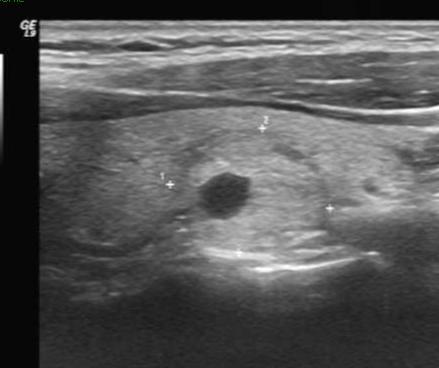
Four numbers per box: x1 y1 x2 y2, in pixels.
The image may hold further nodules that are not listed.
B-mode thyroid ultrasound.
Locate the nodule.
(171 130 336 259)
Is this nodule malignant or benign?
It was benign on biopsy.